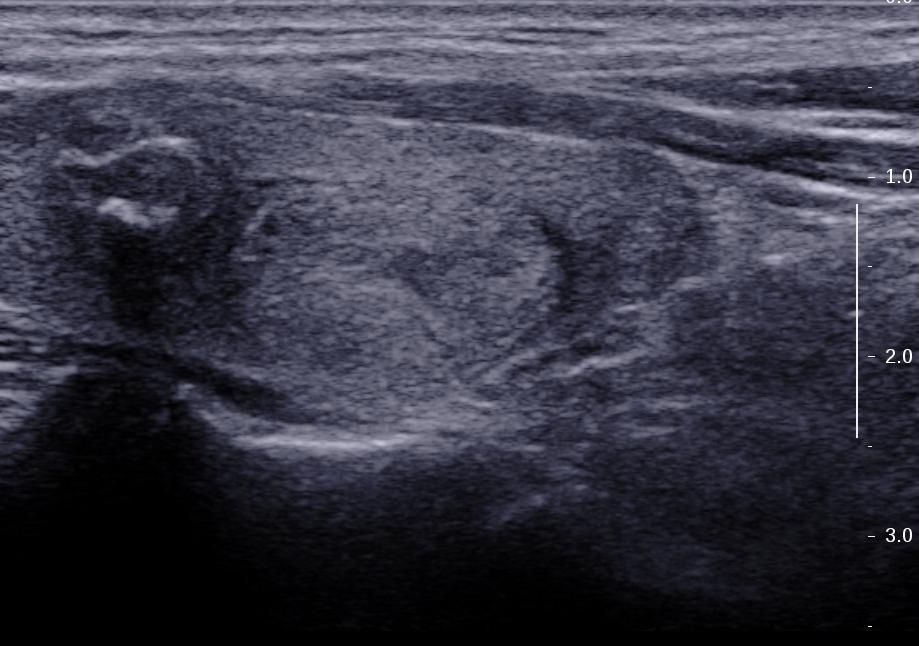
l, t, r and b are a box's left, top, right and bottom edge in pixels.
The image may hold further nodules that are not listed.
This is a B-mode ultrasound image of the thyroid gland.
FINDINGS
There is a thyroid nodule at (l=224, t=155, r=588, b=401).
BIOPSY
Benign nodule.